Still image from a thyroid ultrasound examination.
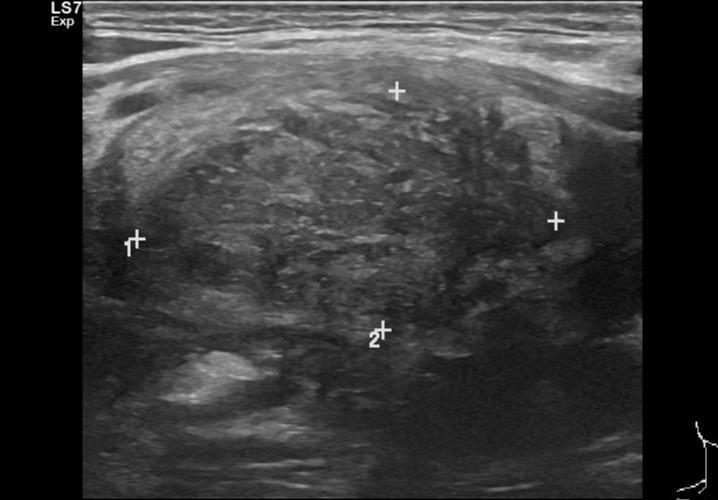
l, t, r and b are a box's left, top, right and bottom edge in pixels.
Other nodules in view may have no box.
Ultrasound: The nodule is at (l=142, t=84, r=558, b=329).
Biopsy: Malignant.